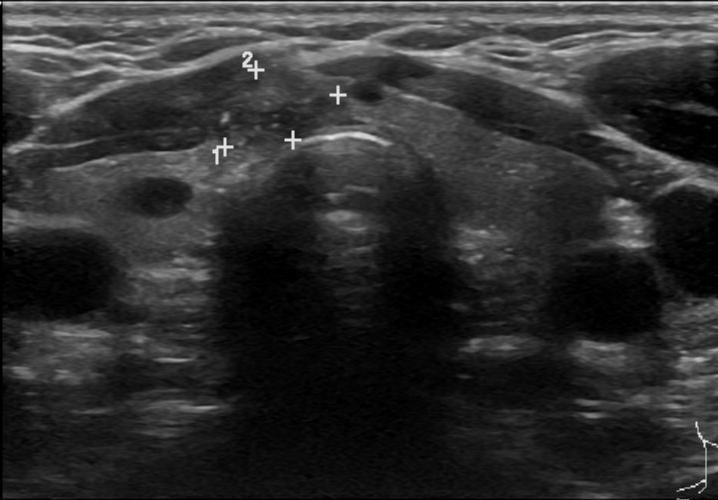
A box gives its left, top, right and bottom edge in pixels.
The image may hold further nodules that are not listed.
Neck ultrasound showing the thyroid, grey scale.
A malignant thyroid nodule, confirmed by biopsy, at [217, 74, 342, 145]. It spans about a sixth of the image width.